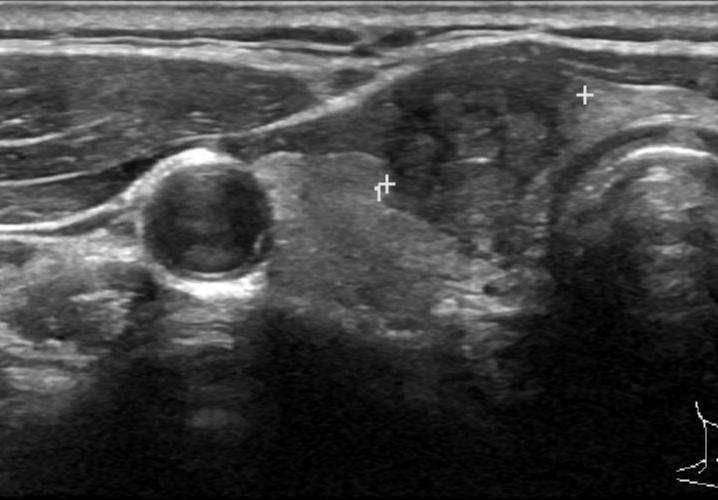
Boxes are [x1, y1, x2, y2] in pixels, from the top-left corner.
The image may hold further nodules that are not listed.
Ultrasound of the thyroid gland, two-dimensional grey-scale view.
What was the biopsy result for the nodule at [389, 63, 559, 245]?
Malignant.